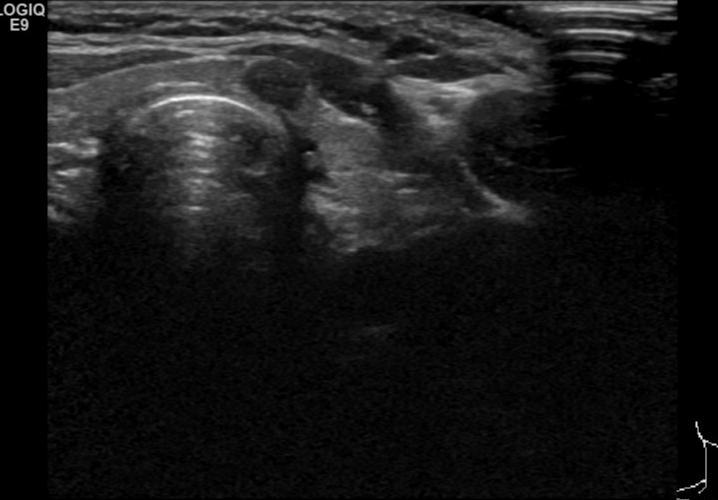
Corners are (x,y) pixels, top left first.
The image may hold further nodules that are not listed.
This is a B-mode ultrasound image of the thyroid gland.
Thyroid nodule at (240,52) to (318,116). Biopsy confirmed a malignant nodule.